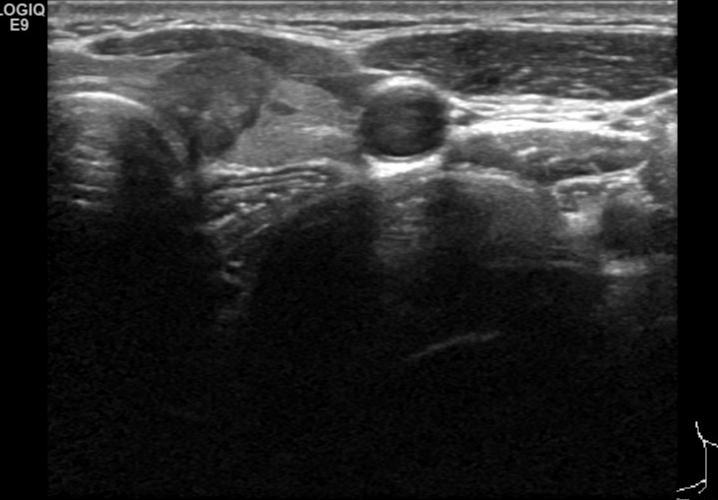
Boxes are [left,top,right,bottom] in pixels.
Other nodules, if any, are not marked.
B-mode thyroid ultrasound.
Ultrasound: A thyroid nodule occupies [143,41,288,160]. Its width is about a fifth of the image's.
Biopsy: Malignant.